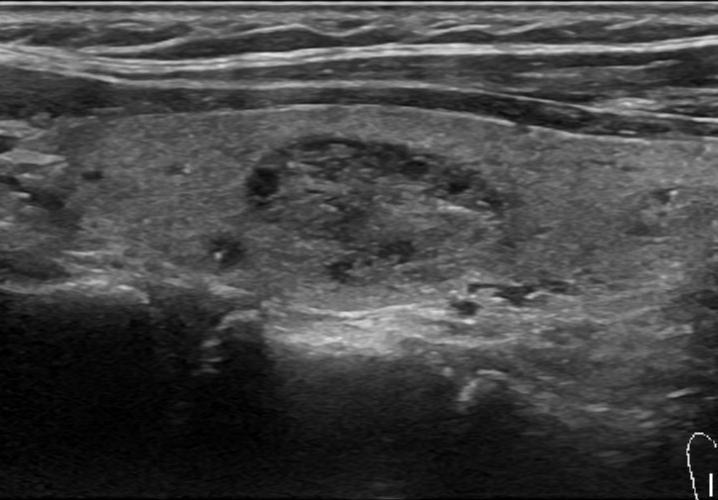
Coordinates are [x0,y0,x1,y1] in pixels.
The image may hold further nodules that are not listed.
Still image from a thyroid ultrasound examination.
{"nodules": [{"box": [233,125,531,302]}], "biopsy": "benign"}